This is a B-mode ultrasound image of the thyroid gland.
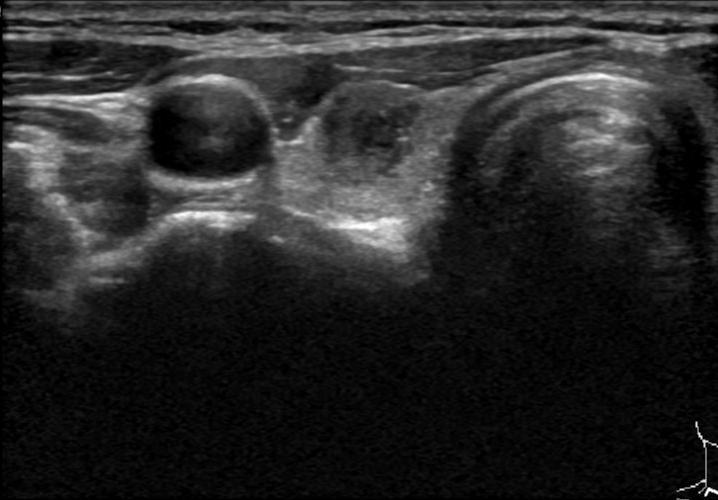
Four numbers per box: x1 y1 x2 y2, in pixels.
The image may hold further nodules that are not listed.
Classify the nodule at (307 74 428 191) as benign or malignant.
Malignant on biopsy.